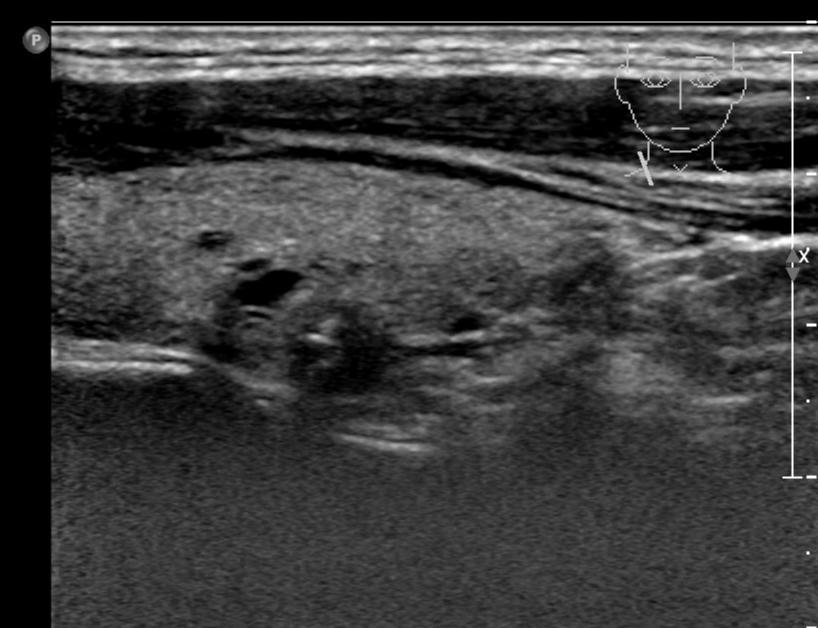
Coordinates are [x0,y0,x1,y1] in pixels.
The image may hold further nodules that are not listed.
Grey-scale thyroid ultrasound image.
Biopsy-proven malignant nodule at [273,288,402,389].